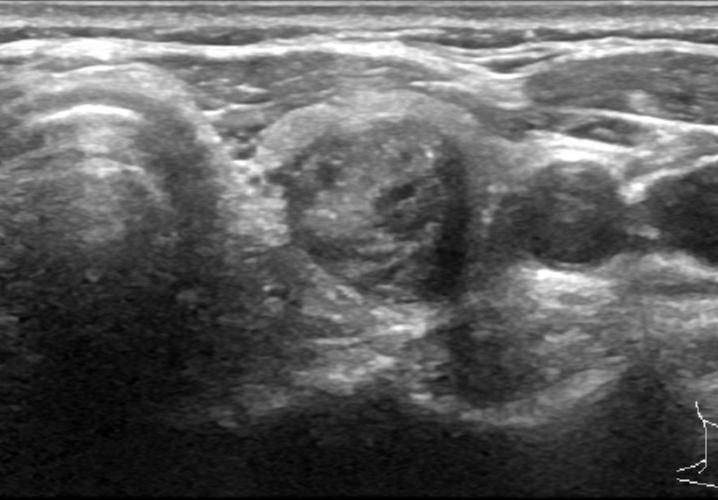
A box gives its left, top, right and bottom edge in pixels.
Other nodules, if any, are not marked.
Still image from a thyroid ultrasound examination.
Malignant nodule (biopsy-confirmed): [269, 113, 492, 324].